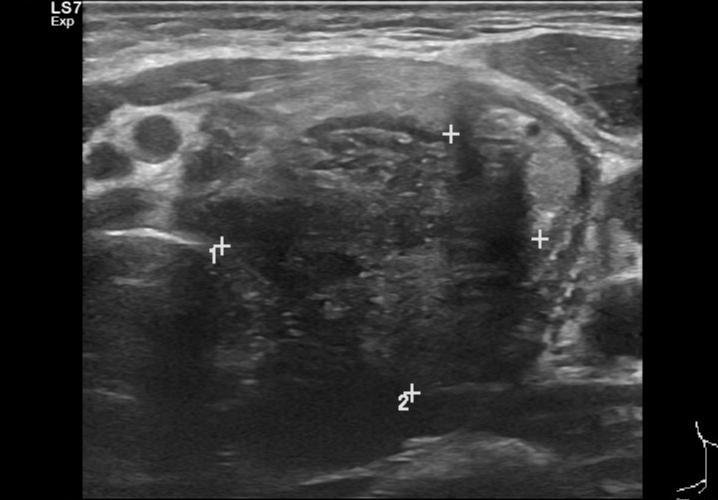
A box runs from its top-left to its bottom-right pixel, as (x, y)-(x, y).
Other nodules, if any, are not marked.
Thyroid sonogram, B-mode.
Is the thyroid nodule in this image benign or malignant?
Malignant on biopsy.
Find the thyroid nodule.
At (233, 111)-(535, 392).